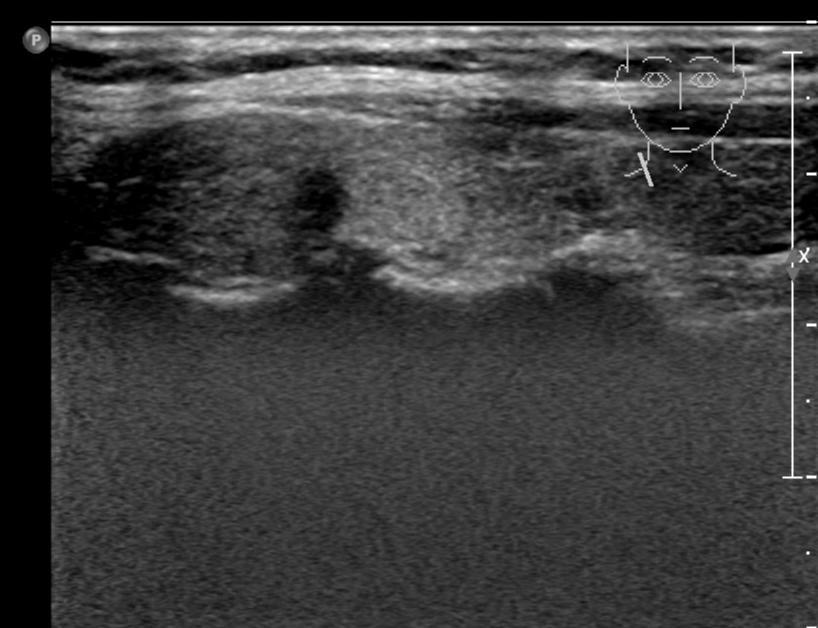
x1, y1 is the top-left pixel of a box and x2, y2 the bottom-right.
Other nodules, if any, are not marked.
This is a B-mode ultrasound image of the thyroid gland.
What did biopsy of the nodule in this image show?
Malignant.
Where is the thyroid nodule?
At (x1=270 y1=160 x2=361 y2=258).